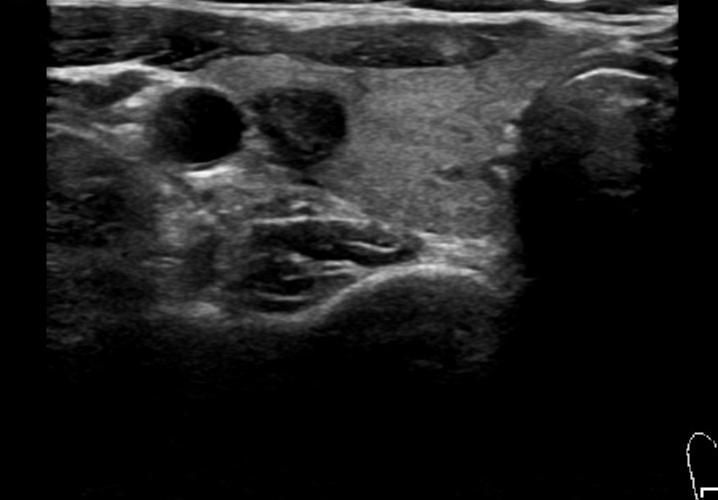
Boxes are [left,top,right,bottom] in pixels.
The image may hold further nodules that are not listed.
Neck ultrasound showing the thyroid, grey scale.
A thyroid nodule occupies [239,74,355,182]. Benign on biopsy.